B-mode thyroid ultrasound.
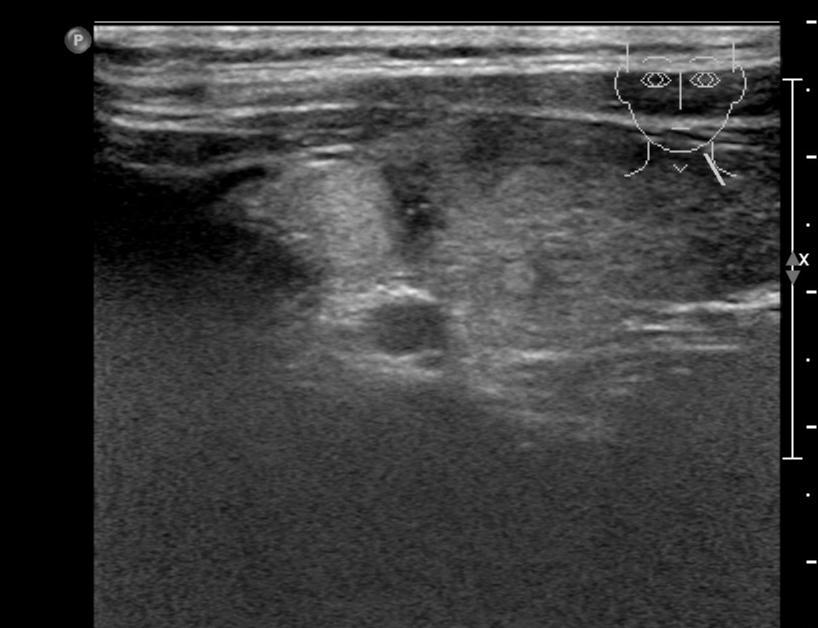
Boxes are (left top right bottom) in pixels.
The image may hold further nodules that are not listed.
A nodule lies at (370 144 460 258). Its width is about a tenth of the image's. Biopsy confirmed a malignant nodule.